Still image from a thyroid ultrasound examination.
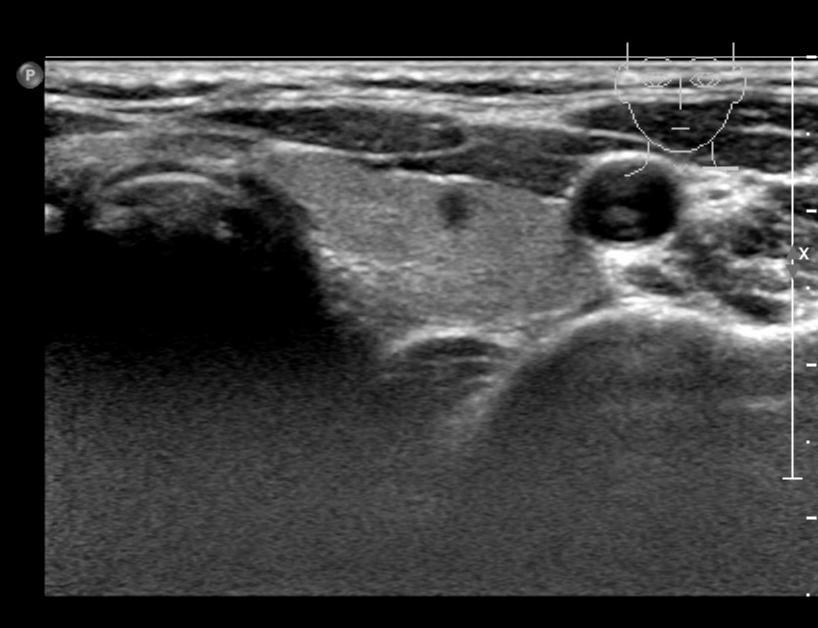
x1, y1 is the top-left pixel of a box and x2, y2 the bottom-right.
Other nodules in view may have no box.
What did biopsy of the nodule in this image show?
Malignant.
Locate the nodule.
At (x1=428 y1=183 x2=479 y2=242).